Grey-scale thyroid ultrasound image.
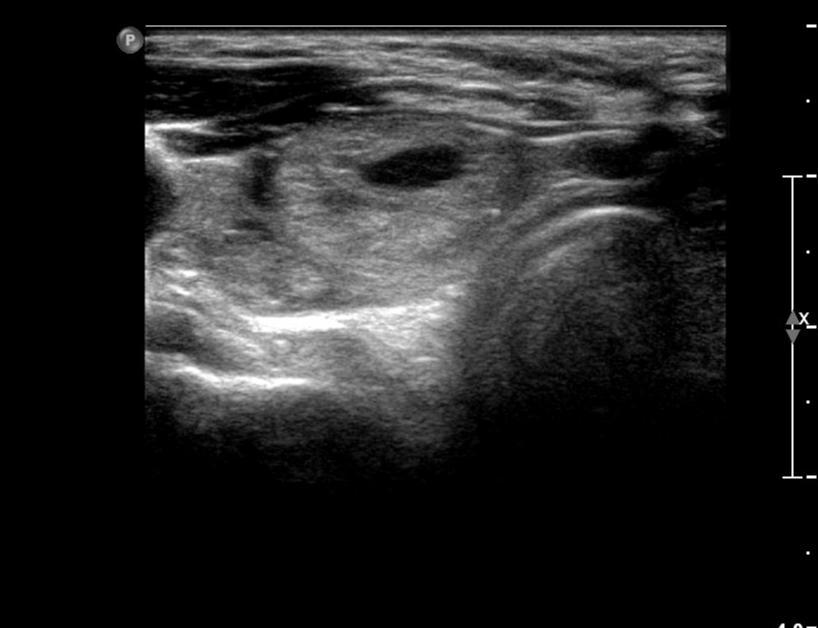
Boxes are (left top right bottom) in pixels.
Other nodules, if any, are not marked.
Ultrasound: The nodule is at (340 140 483 208).
Biopsy: Benign nodule.